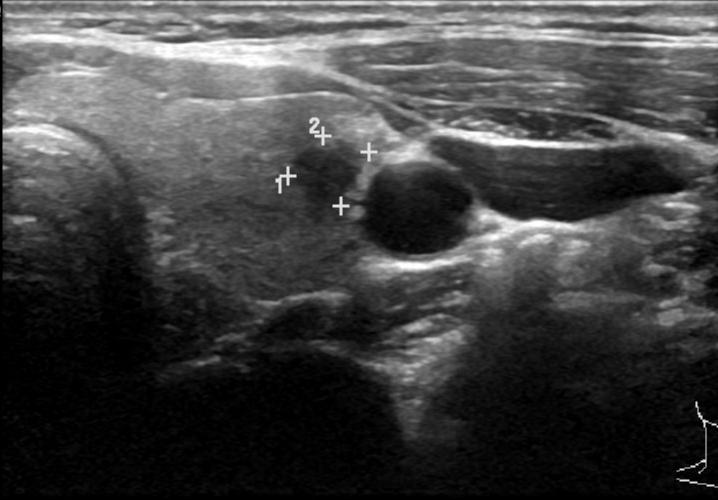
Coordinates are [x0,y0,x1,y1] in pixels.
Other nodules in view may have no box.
Grey-scale thyroid ultrasound image.
A thyroid nodule is seen at [288,140,372,210]. Malignant on biopsy.